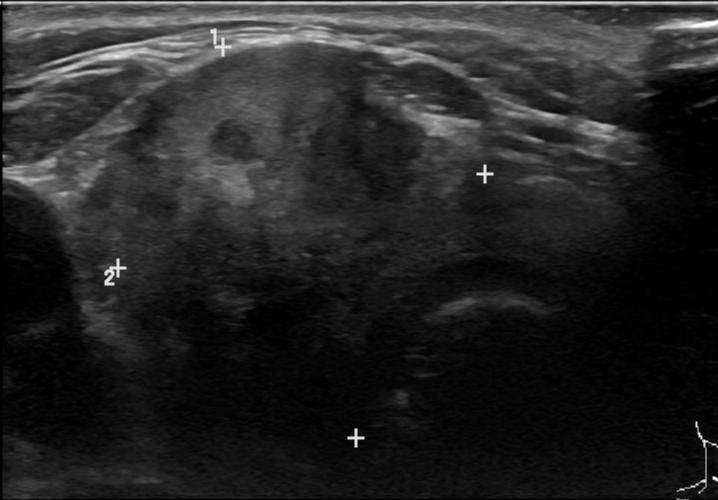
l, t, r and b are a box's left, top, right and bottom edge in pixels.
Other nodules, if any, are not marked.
Still image from a thyroid ultrasound examination.
Biopsy-proven malignant nodule at (l=81, t=53, r=477, b=435).